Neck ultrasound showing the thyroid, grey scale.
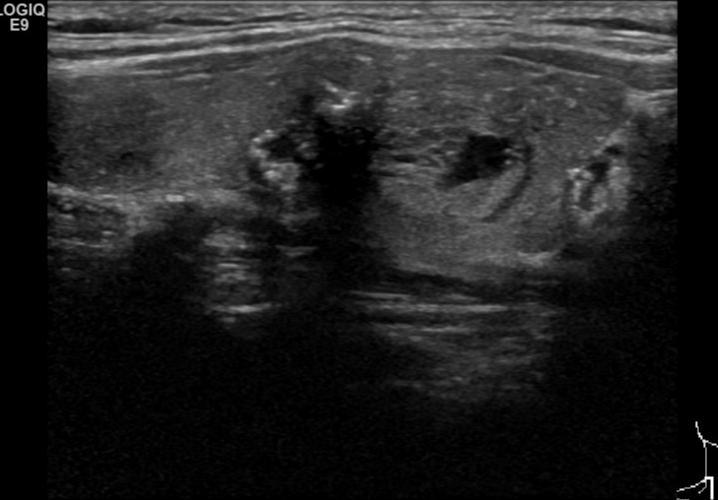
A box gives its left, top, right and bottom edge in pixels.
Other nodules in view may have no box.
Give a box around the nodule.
[237, 43, 389, 209]
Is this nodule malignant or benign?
Biopsy showed a malignant nodule.